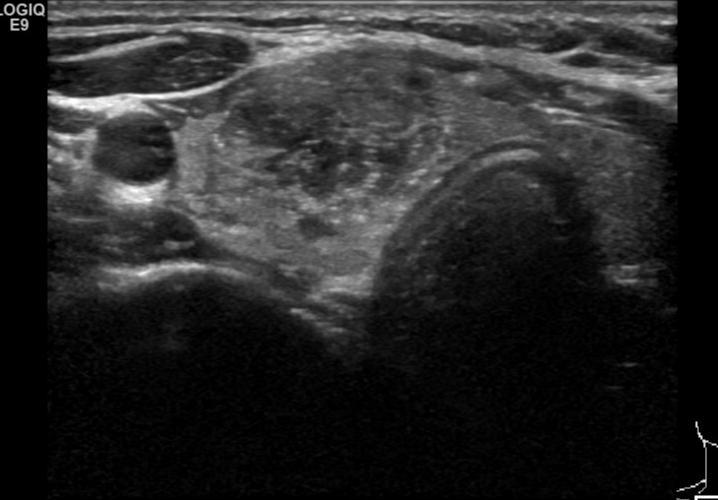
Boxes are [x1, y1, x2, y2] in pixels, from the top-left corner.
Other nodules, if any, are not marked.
Ultrasound of the thyroid gland, two-dimensional grey-scale view.
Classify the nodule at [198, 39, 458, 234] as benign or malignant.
It was malignant on biopsy.